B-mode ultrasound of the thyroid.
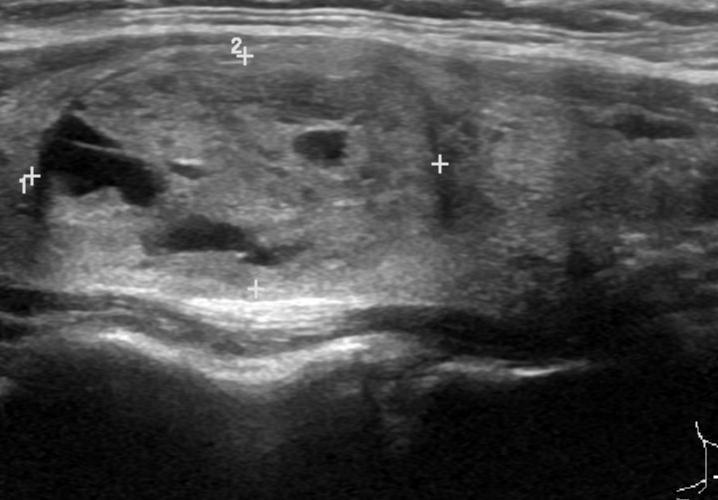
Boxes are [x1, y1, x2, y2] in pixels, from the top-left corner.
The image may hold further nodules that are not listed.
{"nodules": [{"box": [43, 43, 432, 272]}], "biopsy": "benign"}